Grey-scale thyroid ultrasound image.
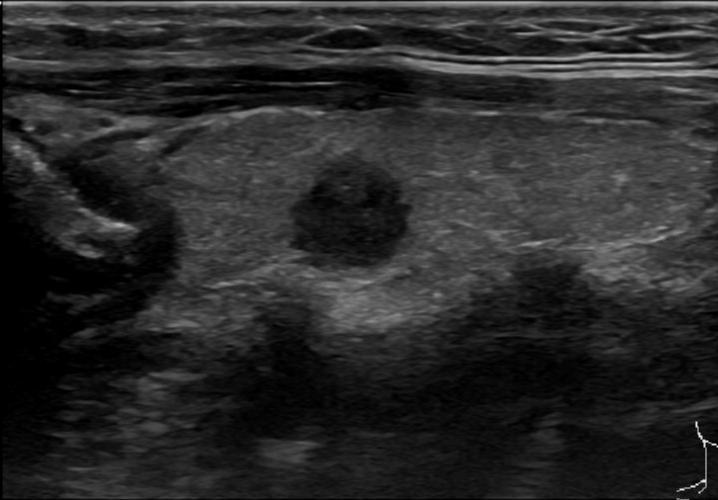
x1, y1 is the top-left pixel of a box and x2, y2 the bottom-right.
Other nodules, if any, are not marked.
Finding: Thyroid nodule at (x1=276 y1=148 x2=429 y2=280).
Outcome: Malignant.